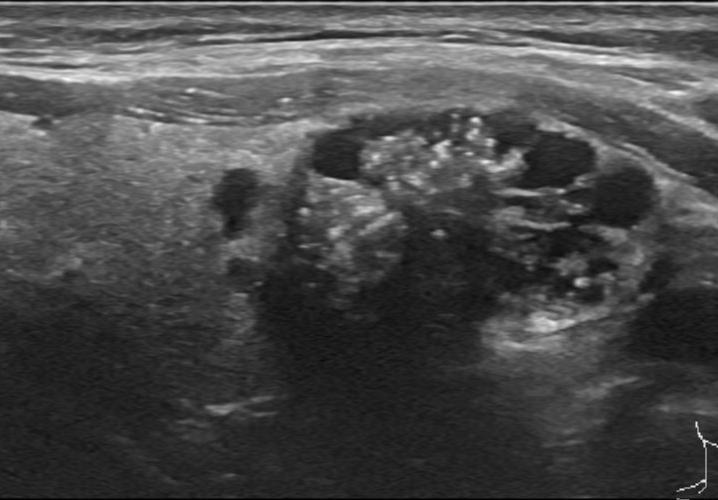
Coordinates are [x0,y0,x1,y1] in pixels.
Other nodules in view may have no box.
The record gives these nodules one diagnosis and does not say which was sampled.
This is a B-mode ultrasound image of the thyroid gland.
nodule box 1: [201,154,263,250]
nodule box 2: [289,83,671,355]
diagnosis: malignant (for the image as a whole)